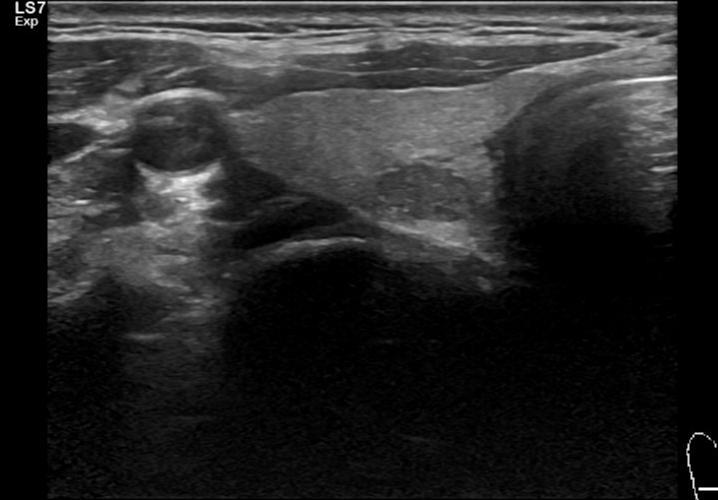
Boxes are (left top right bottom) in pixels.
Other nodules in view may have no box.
This is a B-mode ultrasound image of the thyroid gland.
Ultrasound: A thyroid nodule is seen at (364 154 476 230).
Biopsy: Malignant.